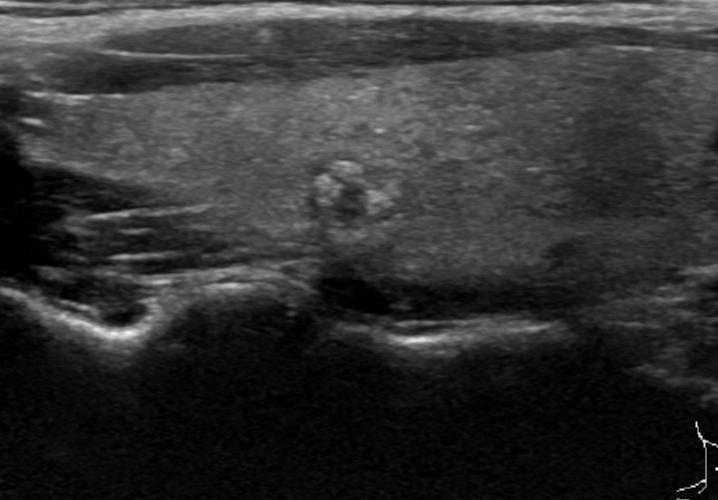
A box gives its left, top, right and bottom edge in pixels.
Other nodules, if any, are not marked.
Neck ultrasound showing the thyroid, grey scale.
A malignant thyroid nodule, confirmed by biopsy, at [296, 152, 409, 231]. It spans about a sixth of the image width.